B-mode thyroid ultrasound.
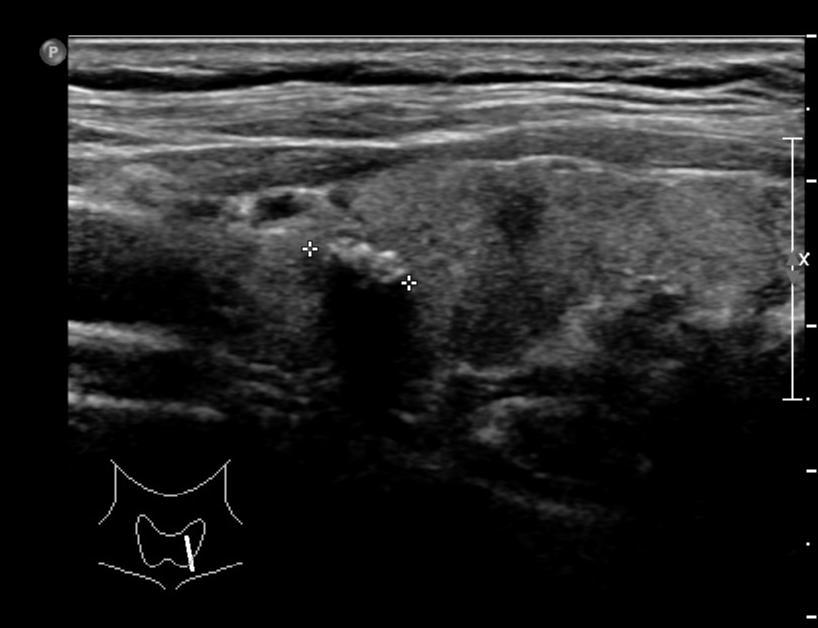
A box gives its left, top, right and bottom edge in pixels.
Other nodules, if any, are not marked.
Thyroid nodule at [313, 227, 412, 311]. Biopsy confirmed a malignant nodule.